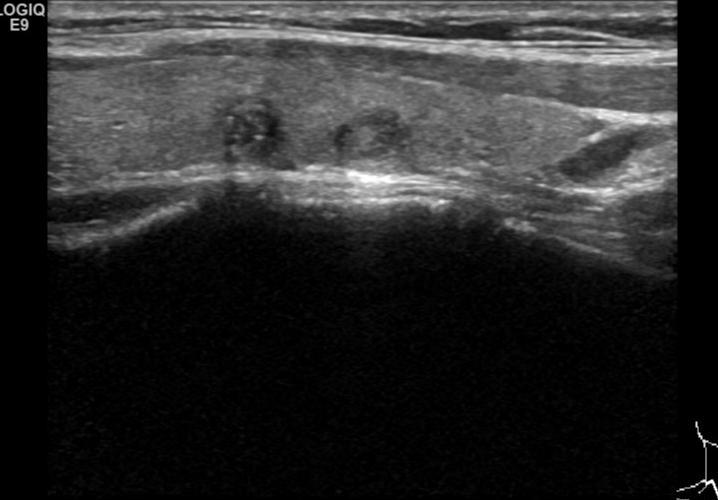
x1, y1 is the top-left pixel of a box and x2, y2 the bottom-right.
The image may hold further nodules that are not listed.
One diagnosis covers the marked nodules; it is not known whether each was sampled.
Thyroid sonogram, B-mode.
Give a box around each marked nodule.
(x1=216 y1=88 x2=294 y2=165); (x1=331 y1=94 x2=414 y2=172) (left to right).
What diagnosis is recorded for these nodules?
Recorded diagnosis for the nodules together: malignant.